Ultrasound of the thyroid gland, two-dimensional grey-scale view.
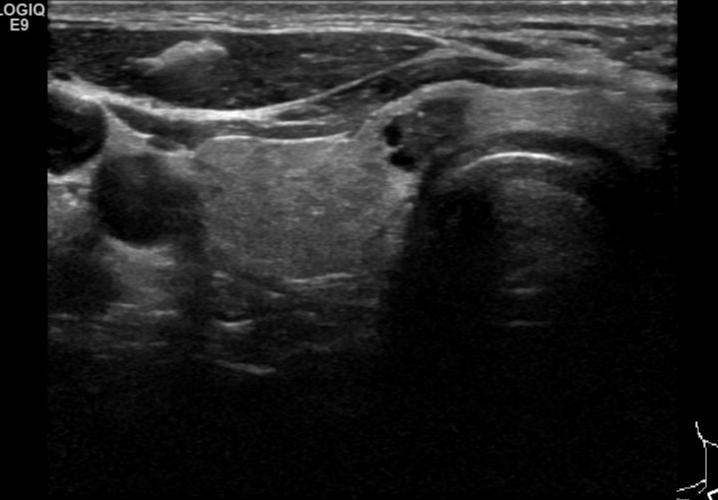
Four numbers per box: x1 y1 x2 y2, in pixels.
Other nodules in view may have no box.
Nodule: (376 87 477 185)
Biopsy result: malignant